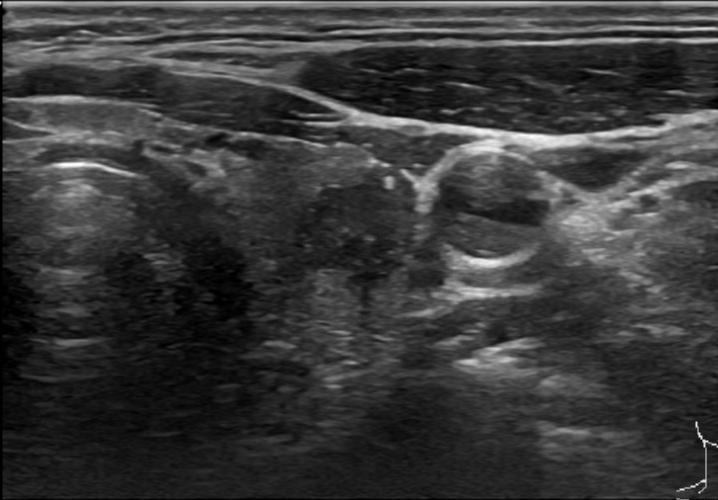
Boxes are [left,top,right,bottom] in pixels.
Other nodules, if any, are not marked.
B-mode ultrasound of the thyroid.
Finding: A nodule lies at [301,150,426,303]. It spans about a sixth of the image width.
Outcome: Malignant.